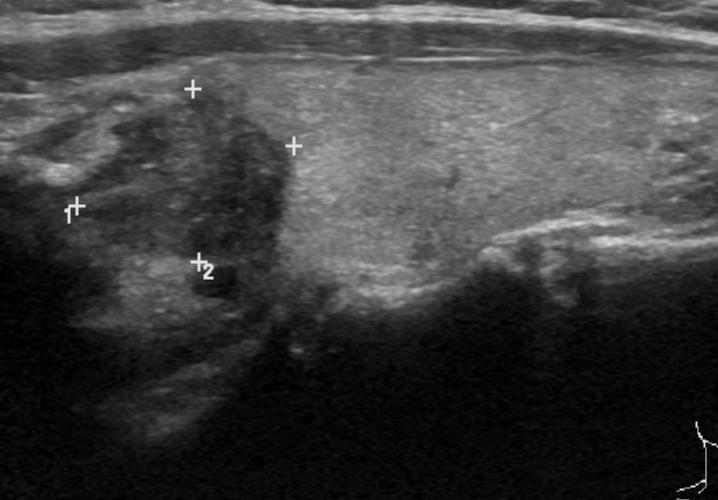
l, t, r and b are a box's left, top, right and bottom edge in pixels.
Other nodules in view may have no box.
Neck ultrasound showing the thyroid, grey scale.
Findings: A thyroid nodule is seen at (l=70, t=85, r=291, b=267).
Pathology: Malignant nodule.